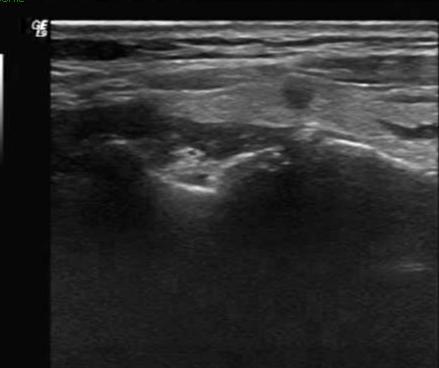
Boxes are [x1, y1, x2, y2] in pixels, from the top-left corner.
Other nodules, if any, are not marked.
Neck ultrasound showing the thyroid, grey scale.
Findings: A thyroid nodule is seen at [281, 73, 317, 112].
Pathology: Malignant.